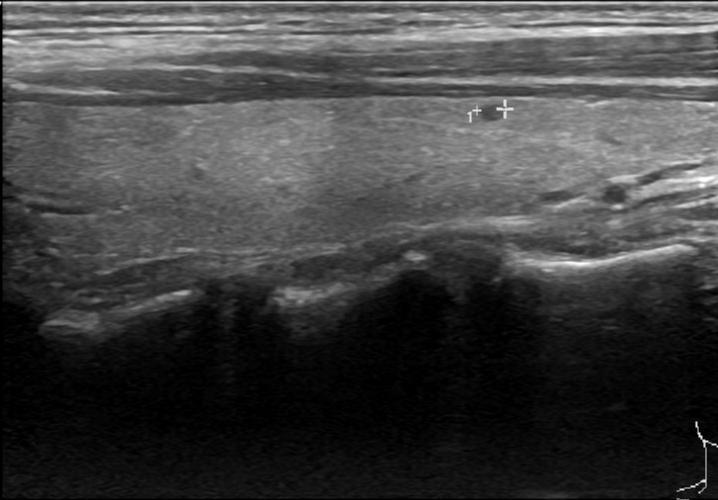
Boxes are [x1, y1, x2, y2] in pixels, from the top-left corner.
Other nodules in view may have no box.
B-mode ultrasound of the thyroid.
Benign nodule (biopsy-confirmed): [475, 99, 504, 127].